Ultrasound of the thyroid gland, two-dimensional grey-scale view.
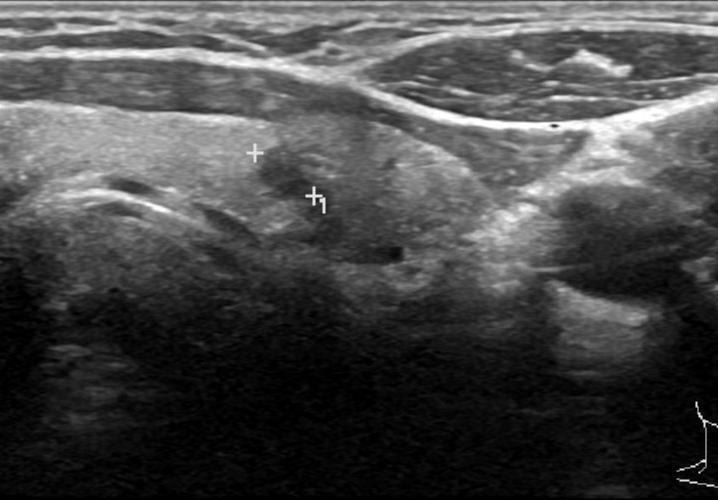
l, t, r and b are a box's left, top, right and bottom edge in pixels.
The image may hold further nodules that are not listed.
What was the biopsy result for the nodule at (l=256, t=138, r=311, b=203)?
Benign.